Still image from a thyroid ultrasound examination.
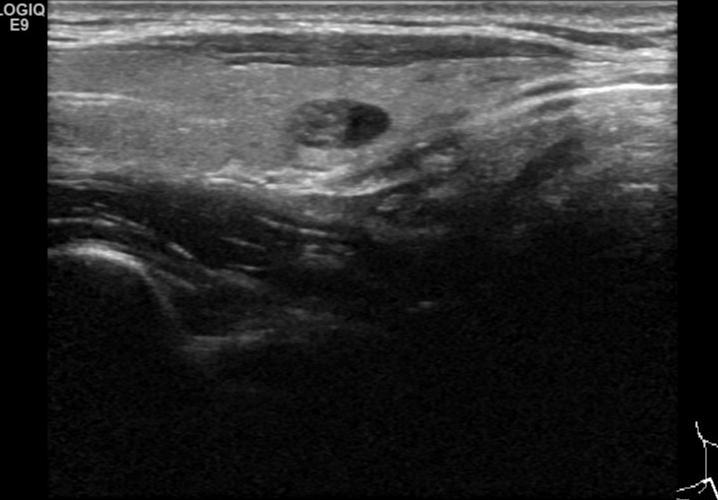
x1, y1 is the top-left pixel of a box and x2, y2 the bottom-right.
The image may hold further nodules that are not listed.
Benign nodule (biopsy-confirmed): (x1=284 y1=94 x2=397 y2=155).